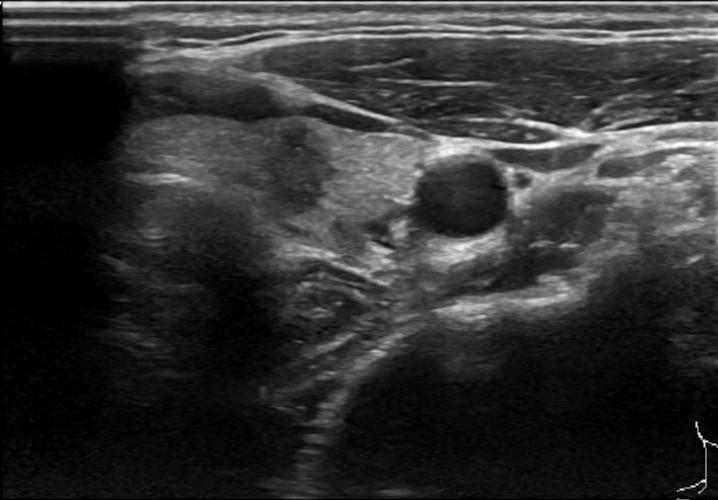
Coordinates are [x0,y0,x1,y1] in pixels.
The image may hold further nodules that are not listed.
Ultrasound of the thyroid gland, two-dimensional grey-scale view.
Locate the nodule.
The nodule is at [255,116,340,224].
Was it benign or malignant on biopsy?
Malignant on biopsy.